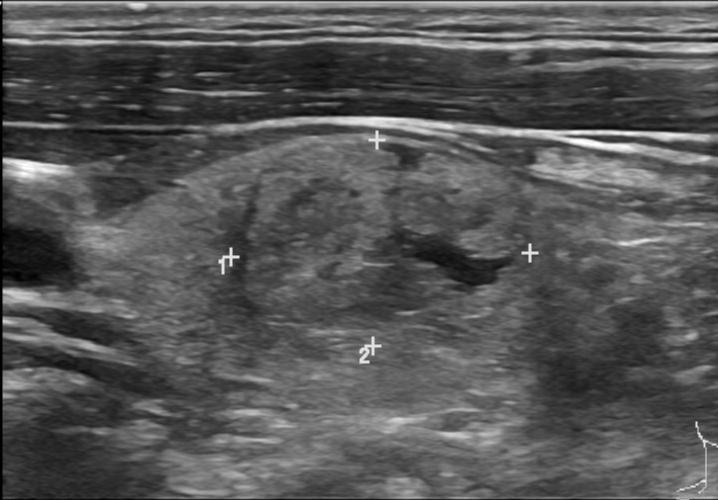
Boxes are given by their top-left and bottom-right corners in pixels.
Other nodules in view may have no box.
B-mode thyroid ultrasound.
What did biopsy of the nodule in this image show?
It was benign on biopsy.
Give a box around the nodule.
At (232,145) to (541,331).